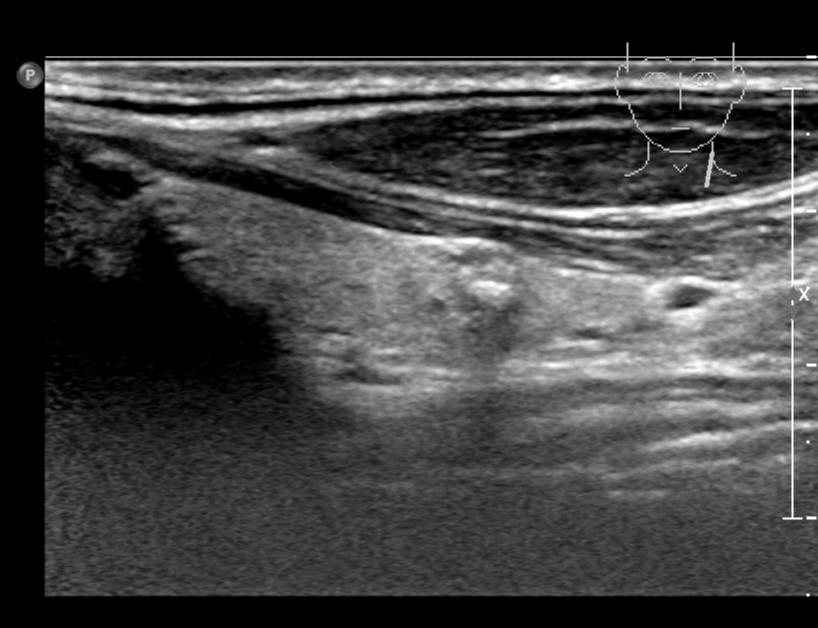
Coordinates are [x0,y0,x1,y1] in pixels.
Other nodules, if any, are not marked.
Ultrasound of the thyroid gland, two-dimensional grey-scale view.
Findings: There is a thyroid nodule at [431,245,524,339].
Pathology: Malignant nodule.